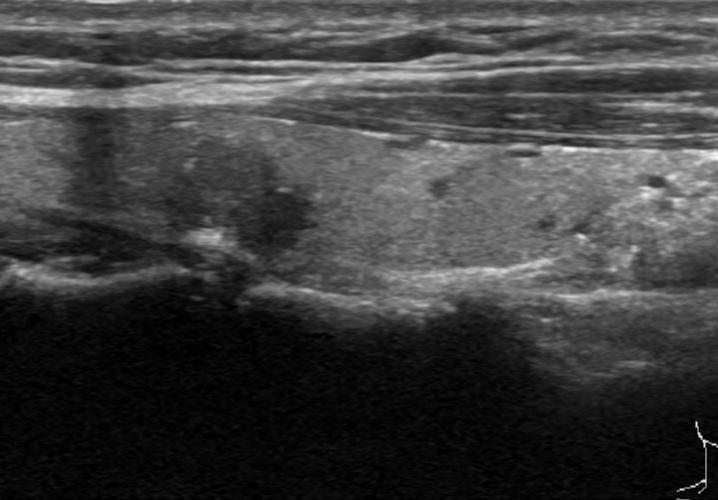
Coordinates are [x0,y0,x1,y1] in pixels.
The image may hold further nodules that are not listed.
Ultrasound of the thyroid gland, two-dimensional grey-scale view.
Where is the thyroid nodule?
[148,127,317,269]
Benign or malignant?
Malignant.